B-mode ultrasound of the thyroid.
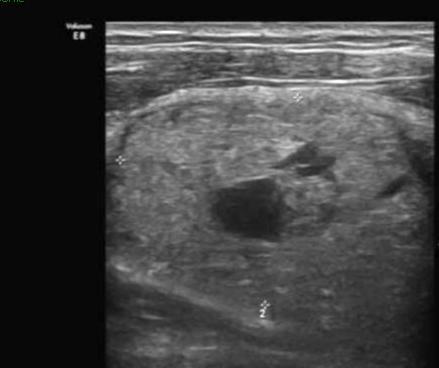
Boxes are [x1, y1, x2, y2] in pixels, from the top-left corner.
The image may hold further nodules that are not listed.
A benign thyroid nodule, confirmed by biopsy, at [114, 84, 435, 319]. It spans about three quarters of the image width.